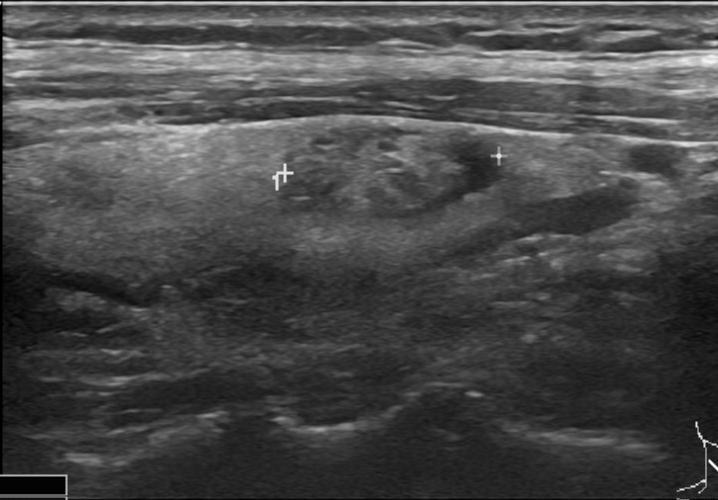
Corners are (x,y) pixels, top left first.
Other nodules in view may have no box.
B-mode thyroid ultrasound.
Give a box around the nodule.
(279,124) to (499,226)
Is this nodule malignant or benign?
It was benign on biopsy.